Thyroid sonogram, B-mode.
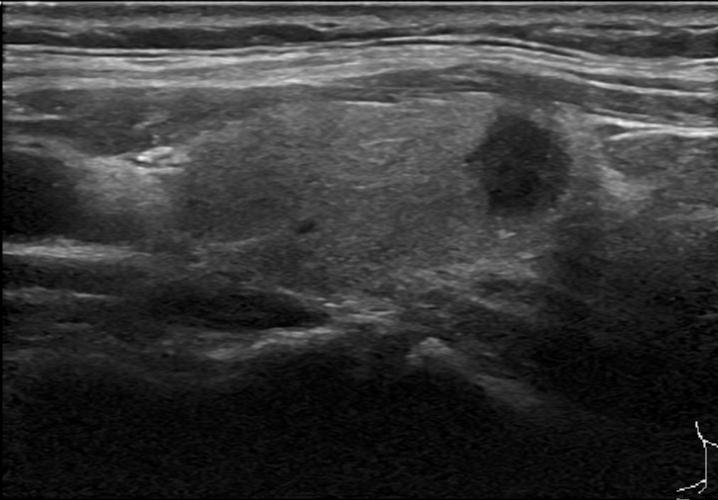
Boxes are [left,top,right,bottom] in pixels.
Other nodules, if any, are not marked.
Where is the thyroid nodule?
At [457,103,574,224].
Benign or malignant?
It was malignant on biopsy.